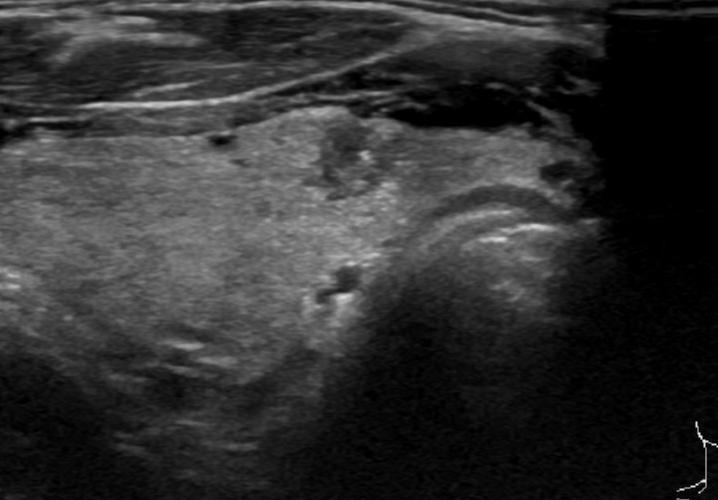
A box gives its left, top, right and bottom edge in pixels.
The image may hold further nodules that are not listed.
B-mode ultrasound of the thyroid.
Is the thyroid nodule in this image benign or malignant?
Biopsy showed a malignant nodule.
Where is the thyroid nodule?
The nodule is at [308, 113, 405, 210].